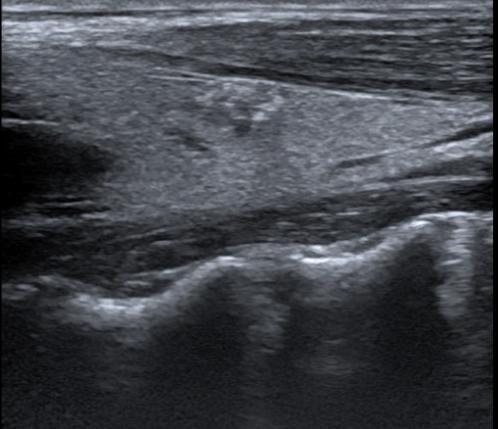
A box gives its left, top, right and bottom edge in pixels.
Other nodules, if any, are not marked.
This is a B-mode ultrasound image of the thyroid gland.
Malignant nodule (biopsy-confirmed): [179, 73, 294, 145]. Its width is about a quarter of the image's.